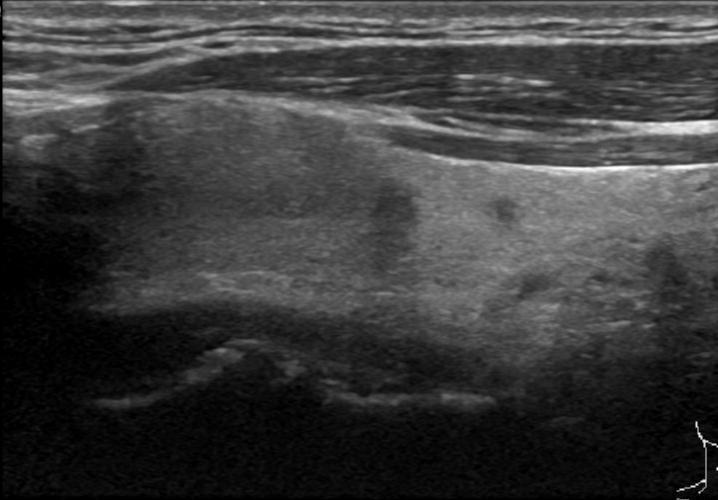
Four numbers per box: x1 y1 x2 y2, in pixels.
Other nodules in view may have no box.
Neck ultrasound showing the thyroid, grey scale.
A thyroid nodule is seen at (366 163 428 264). Biopsy confirmed a malignant nodule.